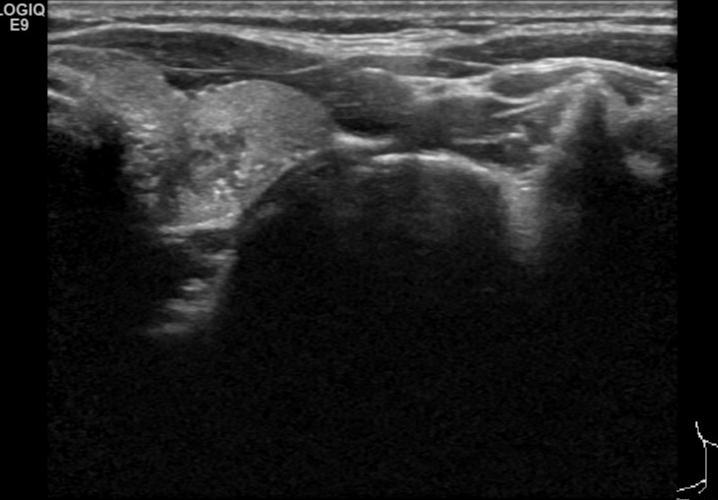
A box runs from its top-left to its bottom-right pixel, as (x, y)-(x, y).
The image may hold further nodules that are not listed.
Ultrasound of the thyroid gland, two-dimensional grey-scale view.
A thyroid nodule occupies (167, 117)-(261, 209). Biopsy result: malignant.